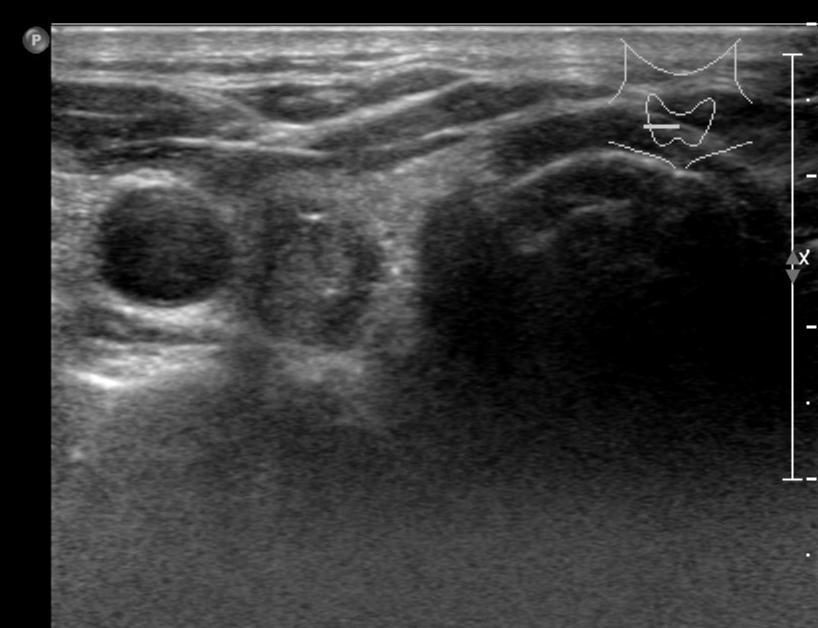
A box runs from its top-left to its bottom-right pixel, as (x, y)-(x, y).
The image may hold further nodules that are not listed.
Still image from a thyroid ultrasound examination.
A thyroid nodule is seen at (235, 189)-(384, 362). Its width is about a sixth of the image's. Biopsy showed it to be malignant.